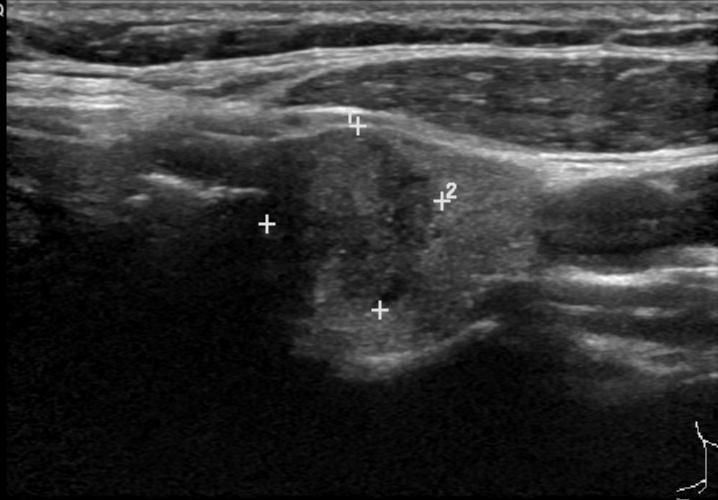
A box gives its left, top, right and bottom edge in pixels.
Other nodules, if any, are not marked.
B-mode thyroid ultrasound.
Thyroid nodule at [277, 127, 432, 303]. Biopsy showed it to be malignant.